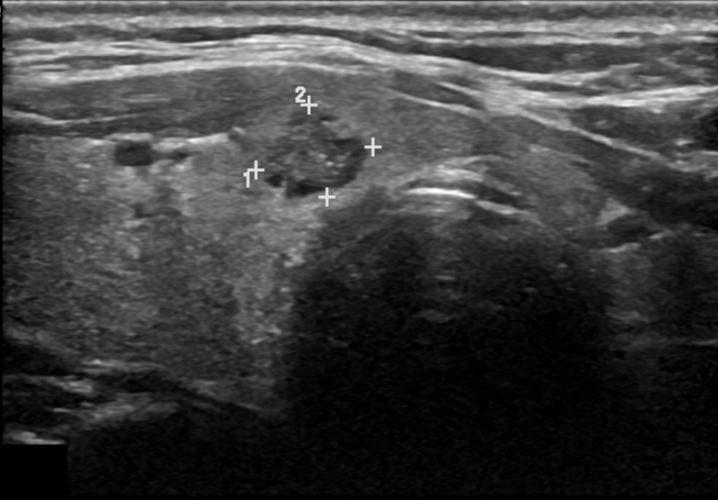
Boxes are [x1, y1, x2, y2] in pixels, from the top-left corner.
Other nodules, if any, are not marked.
Still image from a thyroid ultrasound examination.
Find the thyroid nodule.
At [255, 107, 369, 200].
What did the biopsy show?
It was malignant on biopsy.